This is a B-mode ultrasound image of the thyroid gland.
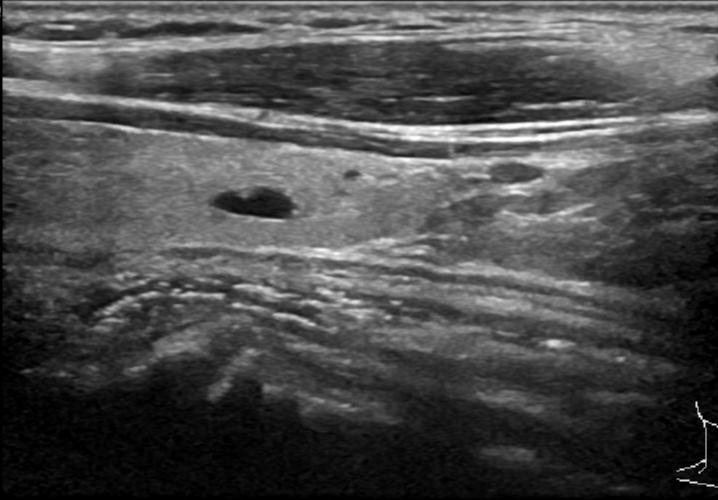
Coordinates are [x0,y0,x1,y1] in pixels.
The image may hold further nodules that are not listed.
Finding: A nodule lies at [207,172,299,230].
Outcome: Benign nodule.